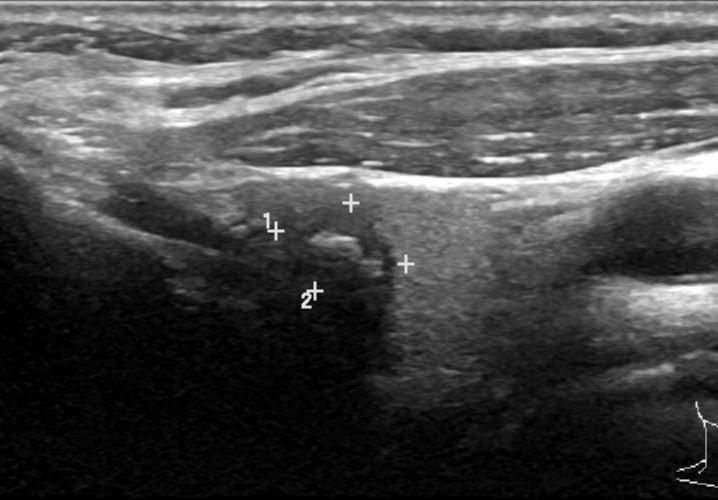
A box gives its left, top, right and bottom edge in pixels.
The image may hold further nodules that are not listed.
Thyroid sonogram, B-mode.
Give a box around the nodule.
The nodule is at [282, 210, 394, 283].
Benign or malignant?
Malignant.